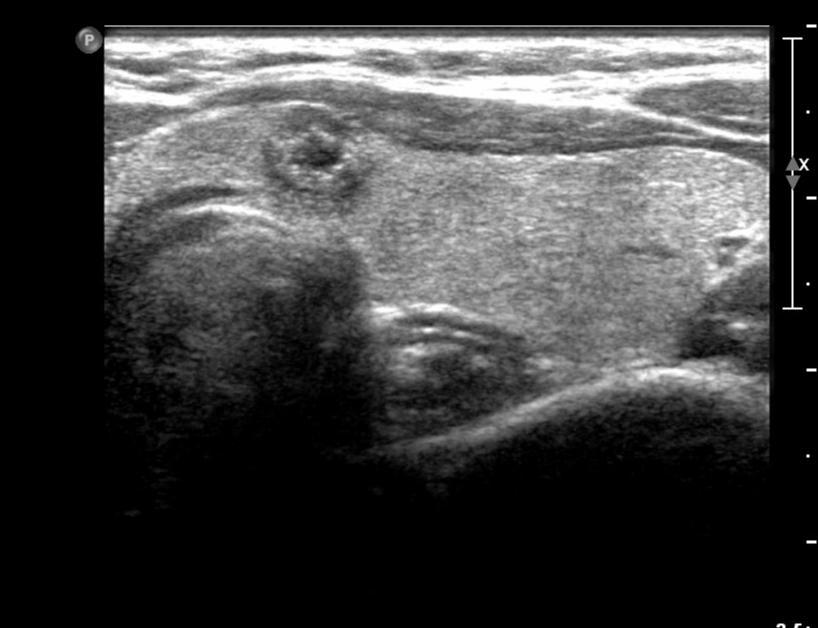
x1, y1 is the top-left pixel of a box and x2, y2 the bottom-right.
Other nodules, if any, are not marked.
B-mode ultrasound of the thyroid.
Thyroid nodule at (x1=266 y1=98 x2=381 y2=221). Its width is about an eighth of the image's. Biopsy confirmed a malignant nodule.